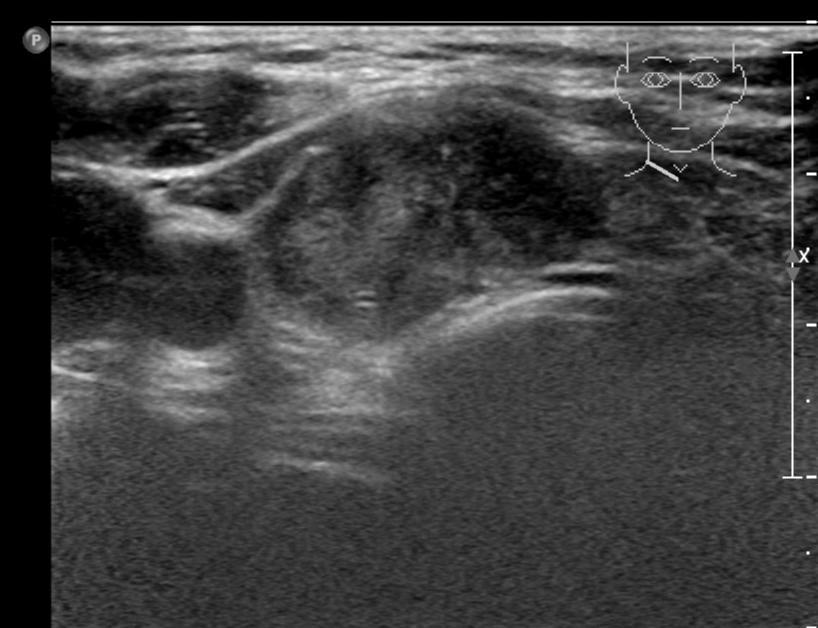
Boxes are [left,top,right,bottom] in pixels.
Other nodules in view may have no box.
B-mode ultrasound of the thyroid.
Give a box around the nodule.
[249,100,614,338]
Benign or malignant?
Malignant.